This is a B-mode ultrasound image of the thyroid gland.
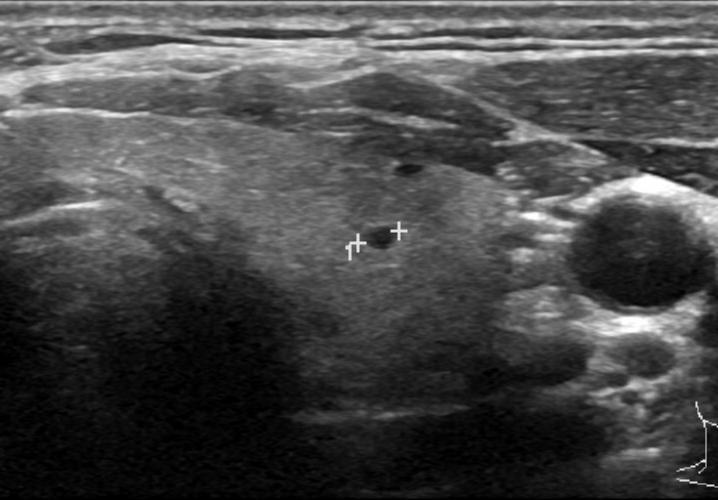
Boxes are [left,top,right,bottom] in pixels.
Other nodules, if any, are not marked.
A benign thyroid nodule, confirmed by biopsy, at [357,216,396,256]. It spans less than a tenth of the image width.